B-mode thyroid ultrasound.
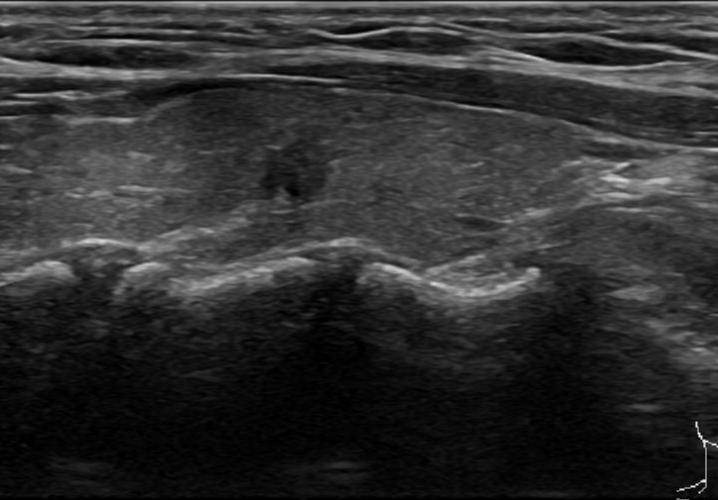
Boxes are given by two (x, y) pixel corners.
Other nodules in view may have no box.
Findings: A thyroid nodule is seen at (253, 130)-(334, 208).
Pathology: Malignant nodule.